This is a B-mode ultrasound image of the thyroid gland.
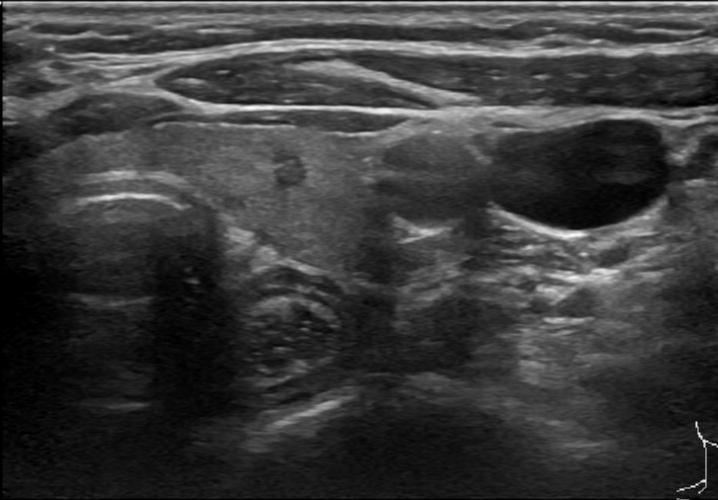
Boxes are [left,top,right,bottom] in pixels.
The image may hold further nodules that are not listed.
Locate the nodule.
[264,140,321,199]
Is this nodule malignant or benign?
Malignant on biopsy.